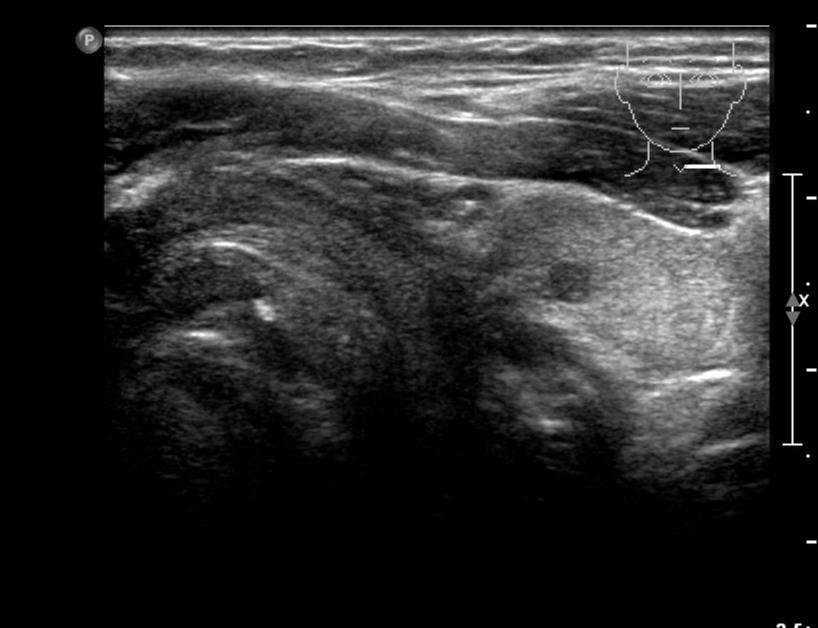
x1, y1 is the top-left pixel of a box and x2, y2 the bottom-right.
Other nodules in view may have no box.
This is a B-mode ultrasound image of the thyroid gland.
At (x1=537 y1=252 x2=598 y2=316) there is a thyroid nodule that proved malignant on biopsy. It spans less than a tenth of the image width.